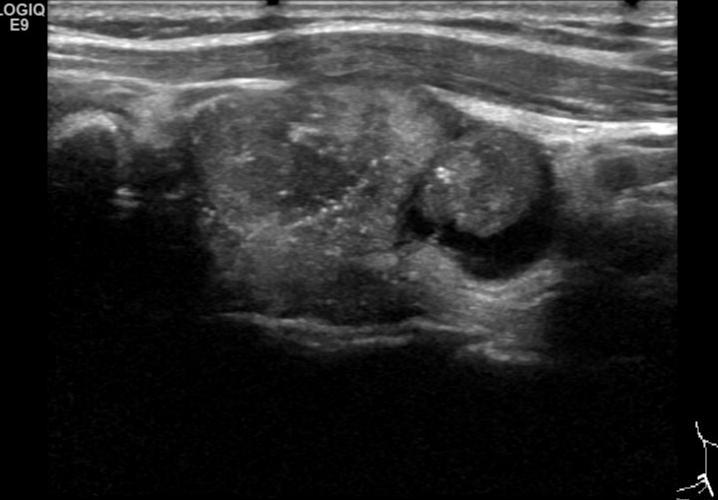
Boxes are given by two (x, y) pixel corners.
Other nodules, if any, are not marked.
Neck ultrasound showing the thyroid, grey scale.
FINDINGS
Thyroid nodule at (180, 74)-(558, 286).
BIOPSY
Malignant nodule.